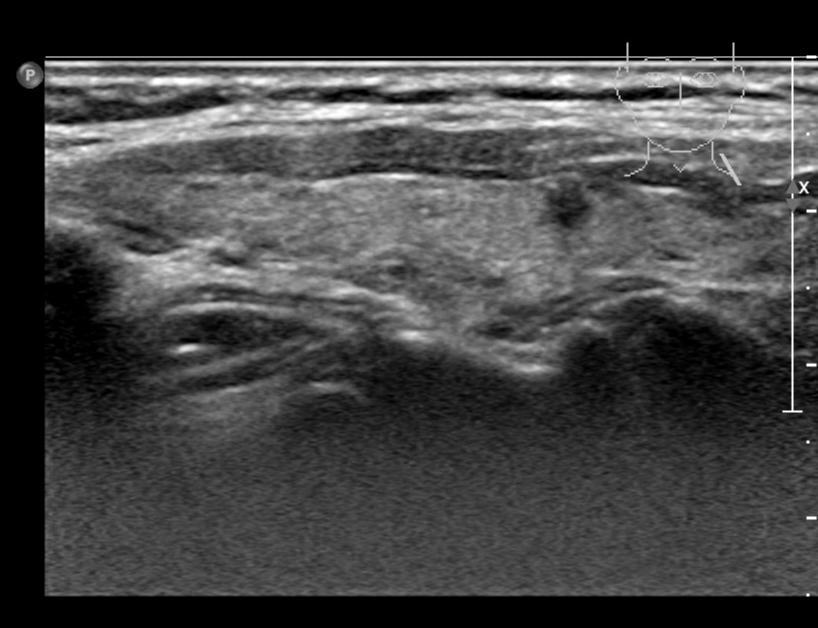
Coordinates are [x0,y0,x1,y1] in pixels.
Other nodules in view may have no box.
Thyroid sonogram, B-mode.
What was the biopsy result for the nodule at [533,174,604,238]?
Malignant.